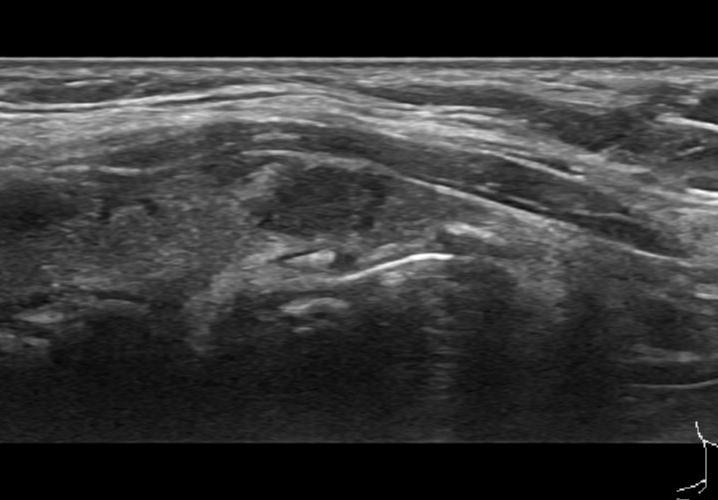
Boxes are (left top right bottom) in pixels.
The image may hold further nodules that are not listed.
Neck ultrasound showing the thyroid, grey scale.
The nodule is at (262 166 405 241). Its width is about a fifth of the image's. Biopsy confirmed a malignant nodule.